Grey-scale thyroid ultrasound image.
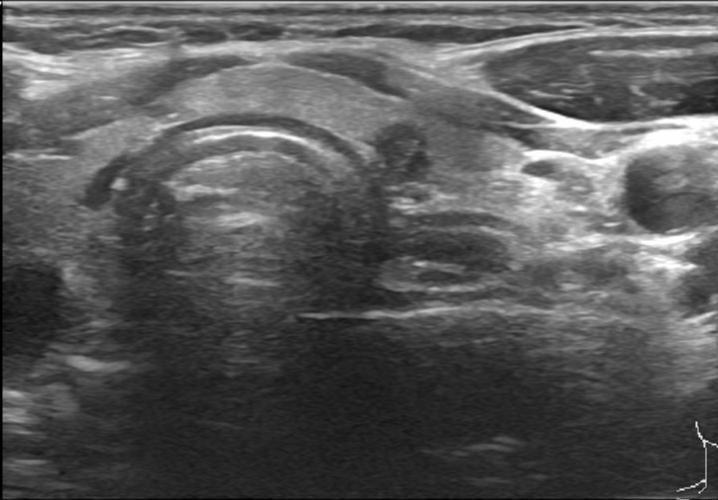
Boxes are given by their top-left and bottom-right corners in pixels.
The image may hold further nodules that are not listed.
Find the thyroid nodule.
The nodule is at (365,115) to (438,196).
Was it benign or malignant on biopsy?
Malignant on biopsy.